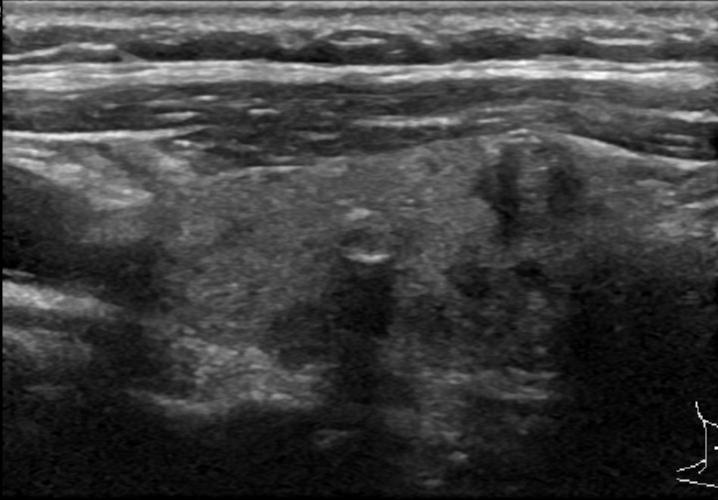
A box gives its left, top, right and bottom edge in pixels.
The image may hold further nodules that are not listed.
Neck ultrasound showing the thyroid, grey scale.
{"nodules": [{"box": [465, 127, 606, 252]}], "biopsy": "malignant"}